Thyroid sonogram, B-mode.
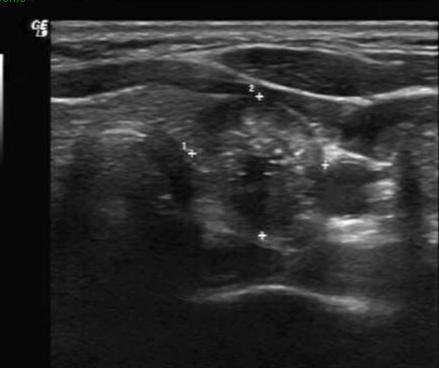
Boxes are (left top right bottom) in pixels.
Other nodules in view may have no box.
biopsy: malignant
nodule box: (190 95 326 228)